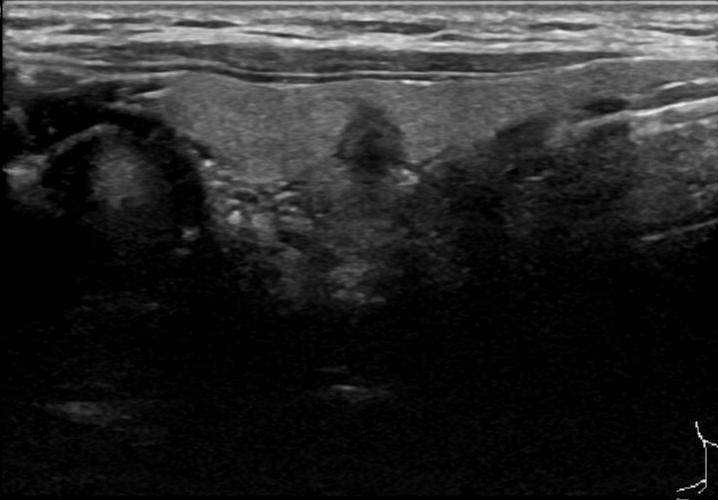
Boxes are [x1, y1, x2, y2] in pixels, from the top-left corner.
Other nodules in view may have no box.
Ultrasound of the thyroid gland, two-dimensional grey-scale view.
There is a thyroid nodule at [331, 100, 414, 203]. It was malignant on biopsy.